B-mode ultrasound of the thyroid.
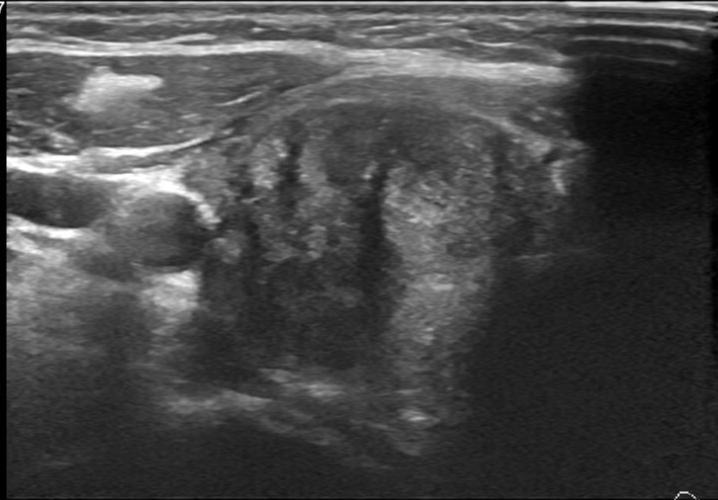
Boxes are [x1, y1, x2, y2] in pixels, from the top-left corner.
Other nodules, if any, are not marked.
{"nodules": [{"box": [220, 97, 542, 377]}], "biopsy": "malignant"}